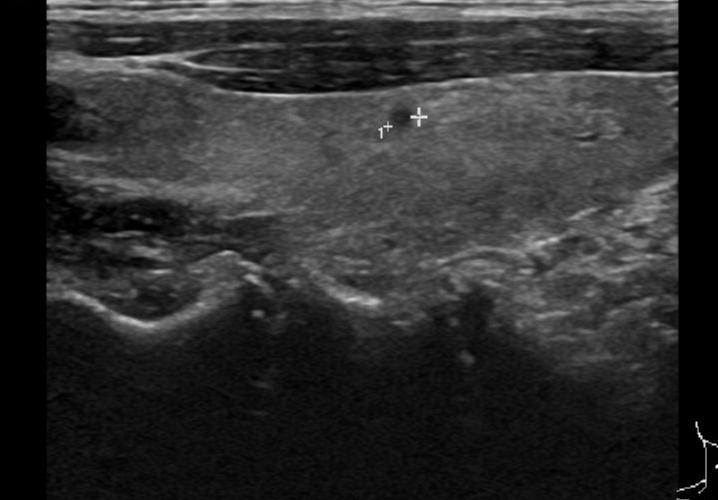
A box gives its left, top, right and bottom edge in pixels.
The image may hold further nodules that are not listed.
This is a B-mode ultrasound image of the thyroid gland.
nodule box: [385, 102, 413, 134]
biopsy: benign